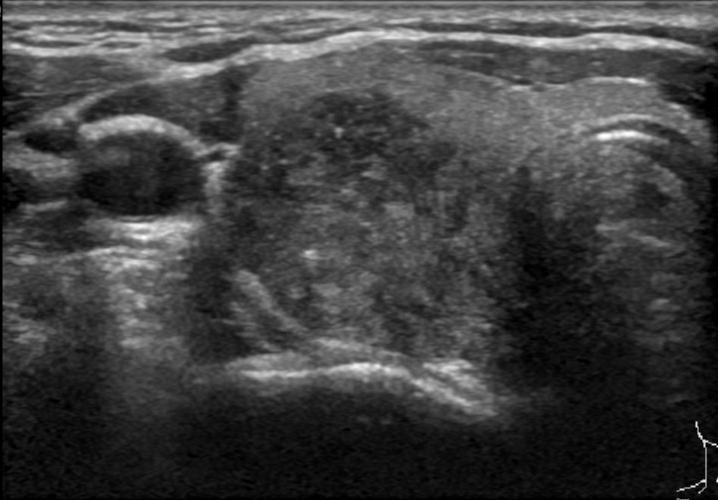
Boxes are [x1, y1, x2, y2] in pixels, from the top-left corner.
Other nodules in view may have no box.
B-mode ultrasound of the thyroid.
Malignant nodule (biopsy-confirmed): [220, 72, 514, 372].